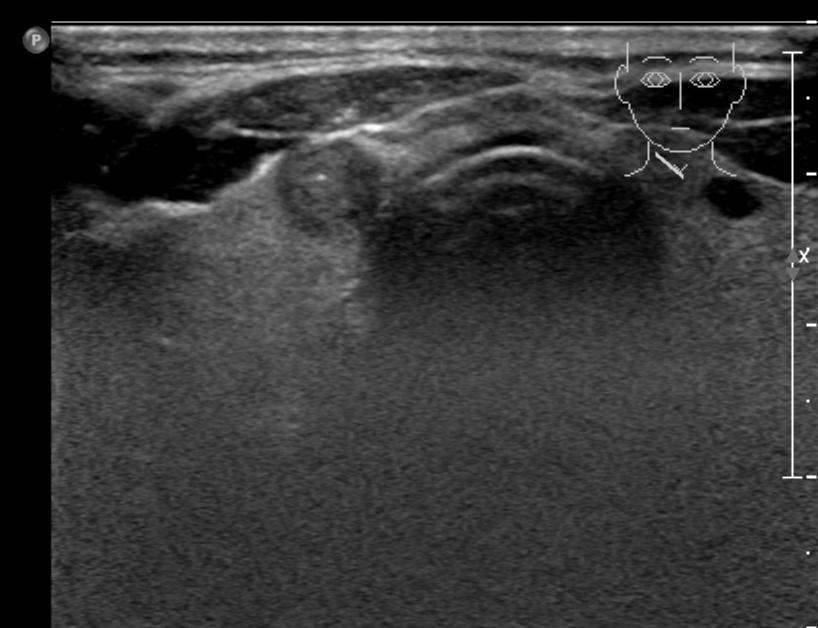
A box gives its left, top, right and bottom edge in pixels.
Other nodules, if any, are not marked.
Thyroid sonogram, B-mode.
A thyroid nodule is seen at [269, 136, 399, 243]. Malignant on biopsy.